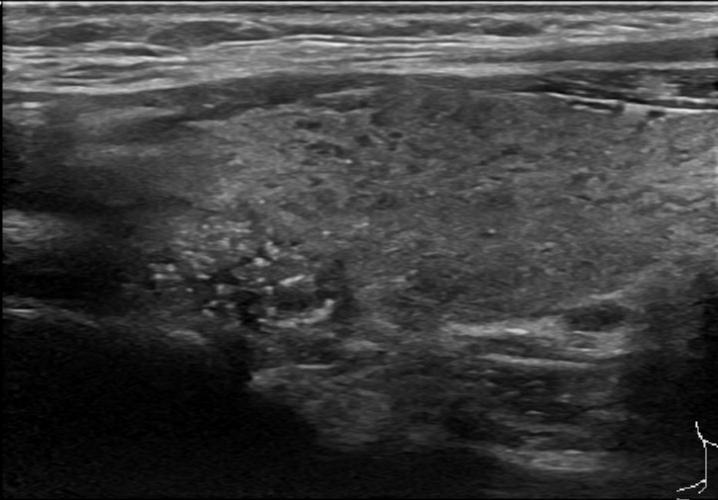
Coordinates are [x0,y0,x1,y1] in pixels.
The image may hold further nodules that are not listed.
Neck ultrasound showing the thyroid, grey scale.
A nodule lies at [147,204,305,331]. Biopsy showed it to be malignant.